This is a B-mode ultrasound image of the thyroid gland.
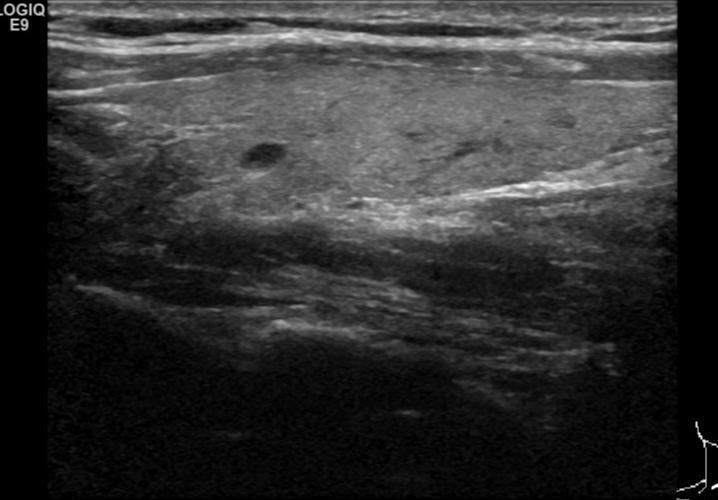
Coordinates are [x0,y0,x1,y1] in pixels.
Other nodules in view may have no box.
{"nodules": [{"box": [235,135,287,178]}], "biopsy": "benign"}